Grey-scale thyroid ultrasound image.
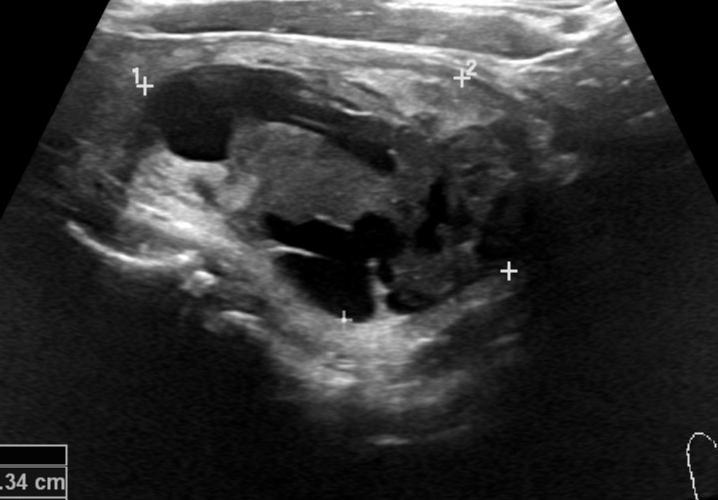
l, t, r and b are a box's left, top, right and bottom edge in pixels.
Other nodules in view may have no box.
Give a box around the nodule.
At (l=147, t=52, r=511, b=319).
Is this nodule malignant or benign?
Biopsy showed a benign nodule.